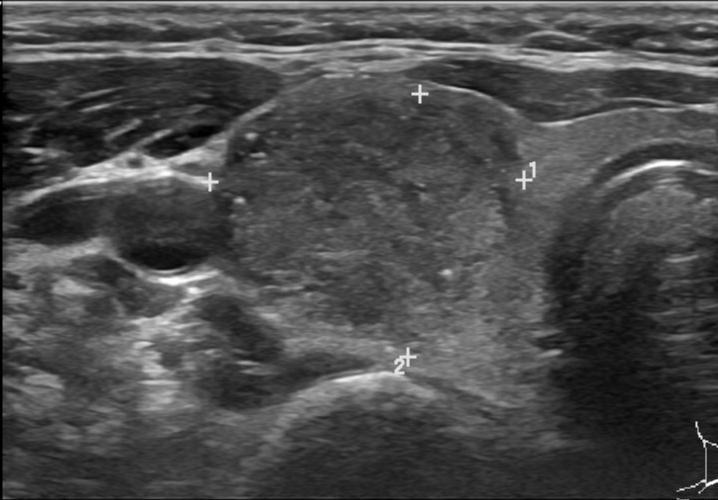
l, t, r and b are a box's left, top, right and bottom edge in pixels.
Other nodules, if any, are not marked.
B-mode thyroid ultrasound.
Findings: Thyroid nodule at (l=220, t=81, r=515, b=351). It spans about two fifths of the image width.
Pathology: Malignant.